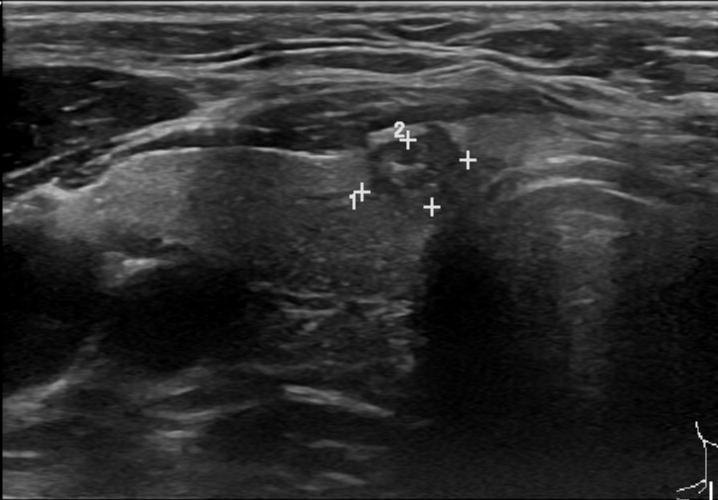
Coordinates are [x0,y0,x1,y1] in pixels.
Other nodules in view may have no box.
This is a B-mode ultrasound image of the thyroid gland.
Biopsy-proven malignant nodule at [362,124,464,210]. Its width is about an eighth of the image's.